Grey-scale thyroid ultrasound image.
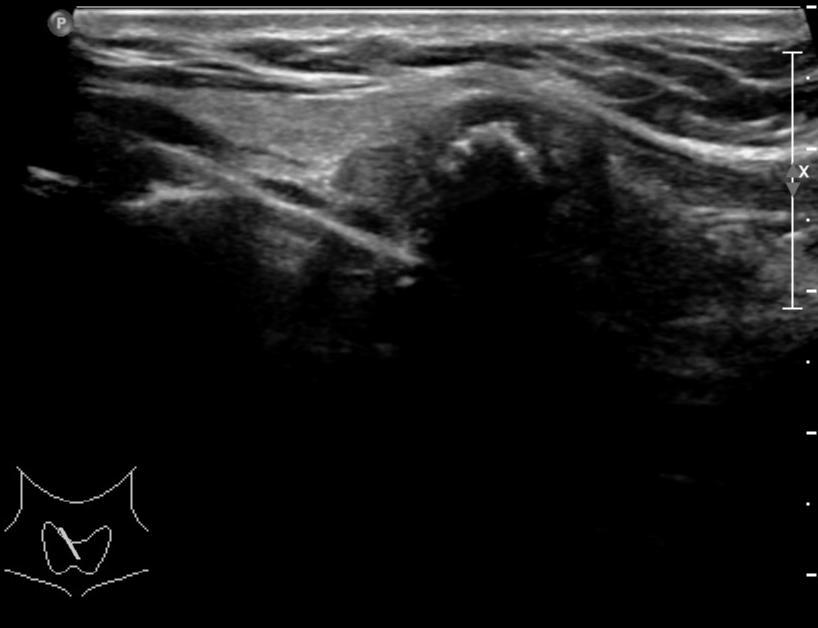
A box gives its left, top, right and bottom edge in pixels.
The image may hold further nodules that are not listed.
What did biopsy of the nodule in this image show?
Biopsy showed a malignant nodule.
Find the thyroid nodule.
[412, 91, 611, 217]